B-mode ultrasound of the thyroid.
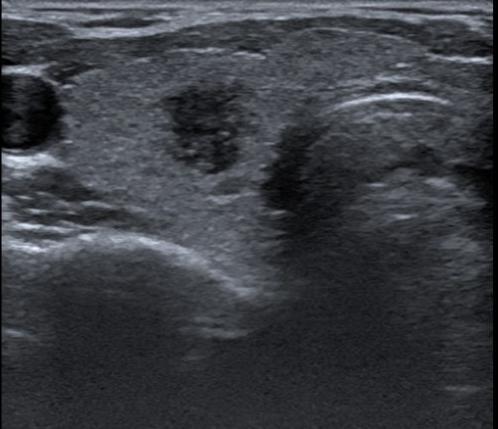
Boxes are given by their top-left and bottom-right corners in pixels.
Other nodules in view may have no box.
Finding: A thyroid nodule occupies (152,77) to (256,180). It spans about a fifth of the image width.
Outcome: Malignant.